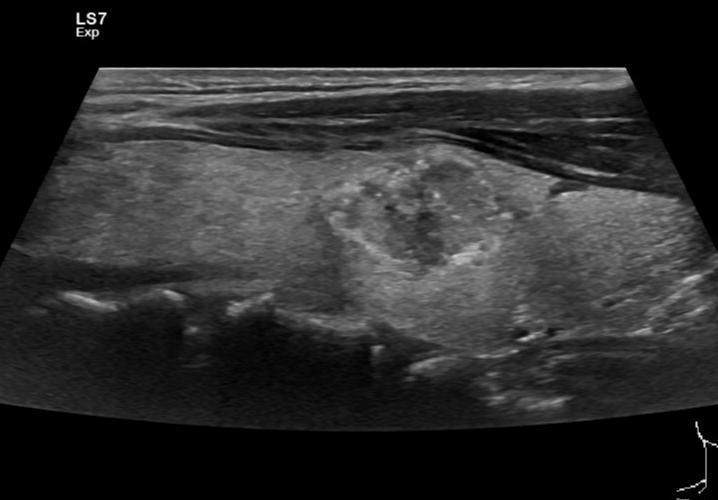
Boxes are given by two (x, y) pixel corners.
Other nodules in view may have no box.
Thyroid sonogram, B-mode.
Nodule: (321, 152)-(526, 275)
Biopsy result: malignant